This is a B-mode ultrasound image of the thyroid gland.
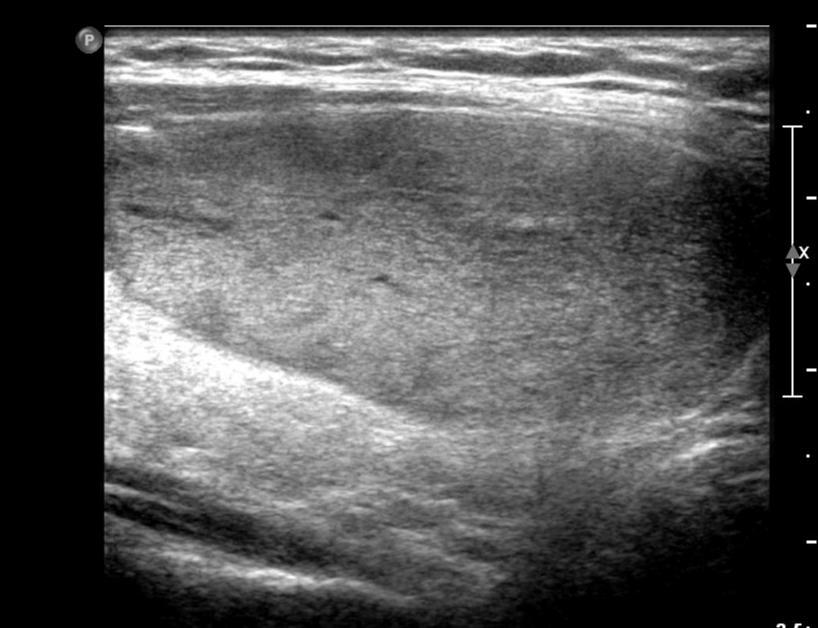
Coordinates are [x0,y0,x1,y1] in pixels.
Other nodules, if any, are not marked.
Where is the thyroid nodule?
At [104,105,767,435].
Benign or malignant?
Biopsy showed a benign nodule.